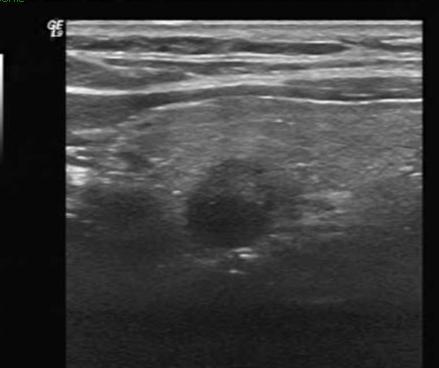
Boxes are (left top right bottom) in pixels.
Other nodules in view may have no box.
This is a B-mode ultrasound image of the thyroid gland.
Thyroid nodule at (179 156 274 258). It was malignant on biopsy.